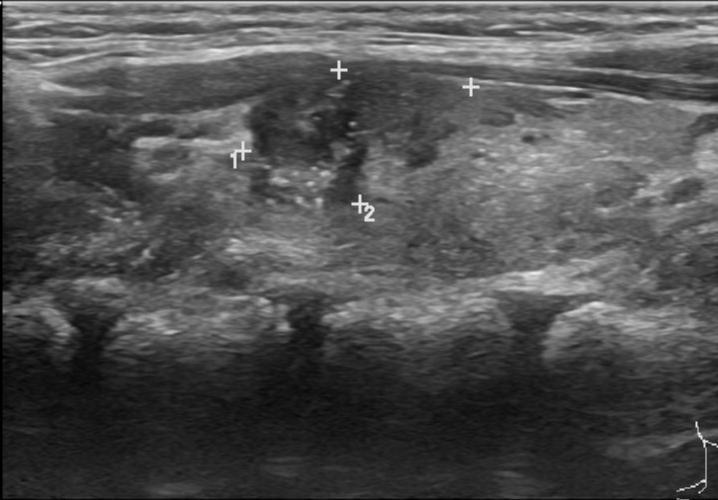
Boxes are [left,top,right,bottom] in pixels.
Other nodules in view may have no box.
Neck ultrasound showing the thyroid, grey scale.
Findings: Thyroid nodule at [250,75,521,202].
Pathology: Malignant.